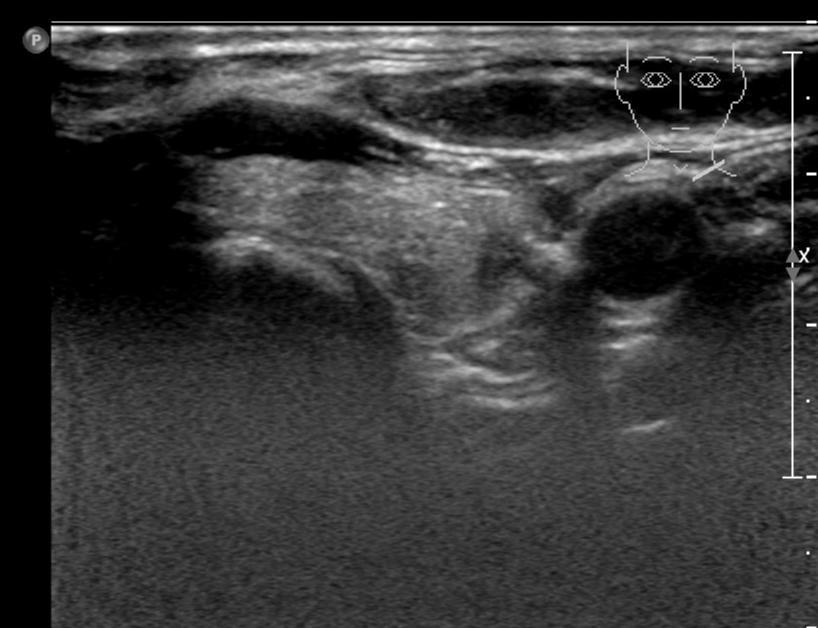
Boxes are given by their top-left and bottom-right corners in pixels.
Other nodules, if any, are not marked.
B-mode thyroid ultrasound.
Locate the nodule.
The nodule is at (469,213) to (531,302).
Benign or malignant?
Biopsy showed a benign nodule.